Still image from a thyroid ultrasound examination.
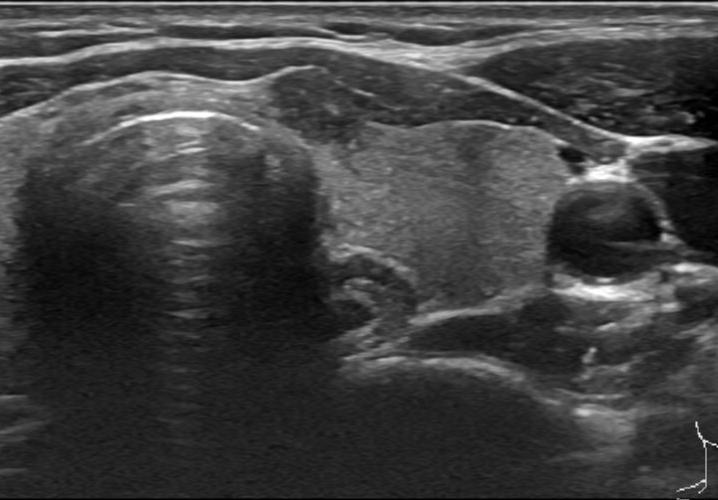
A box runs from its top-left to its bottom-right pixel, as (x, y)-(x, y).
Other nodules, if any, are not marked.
Nodule: (262, 57)-(365, 153)
Biopsy result: malignant